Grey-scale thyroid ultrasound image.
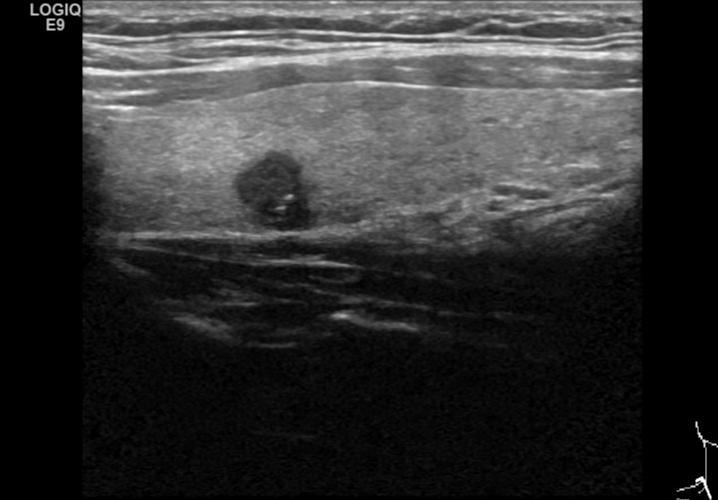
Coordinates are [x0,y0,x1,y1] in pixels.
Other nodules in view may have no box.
A malignant thyroid nodule, confirmed by biopsy, at [224,142,326,239]. Its width is about an eighth of the image's.